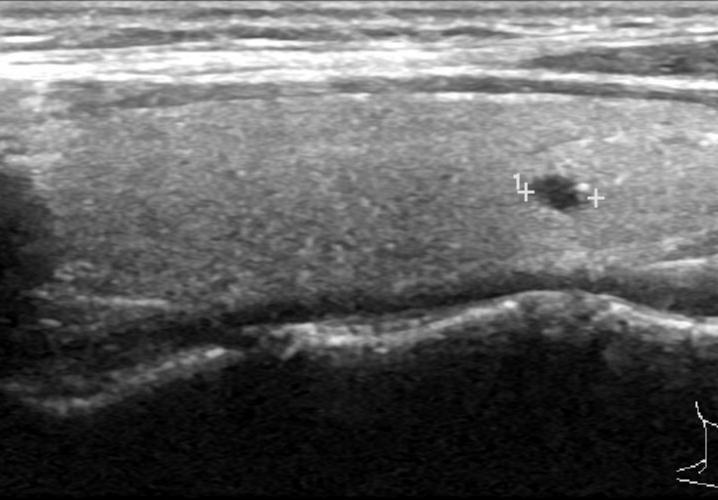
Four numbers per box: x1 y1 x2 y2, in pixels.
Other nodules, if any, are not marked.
B-mode ultrasound of the thyroid.
Thyroid nodule at (523 164 593 215). Its width is about a tenth of the image's. Biopsy confirmed a benign nodule.